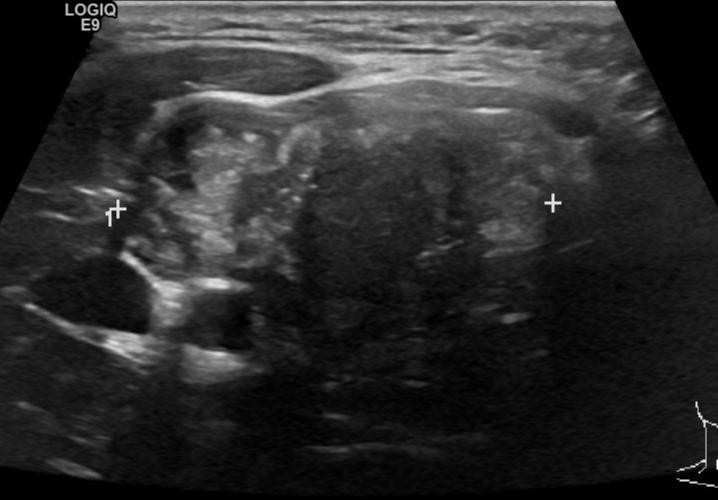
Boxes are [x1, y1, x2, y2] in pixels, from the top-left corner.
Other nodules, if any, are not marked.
This is a B-mode ultrasound image of the thyroid gland.
Nodule: [126, 84, 551, 322]
Biopsy result: malignant